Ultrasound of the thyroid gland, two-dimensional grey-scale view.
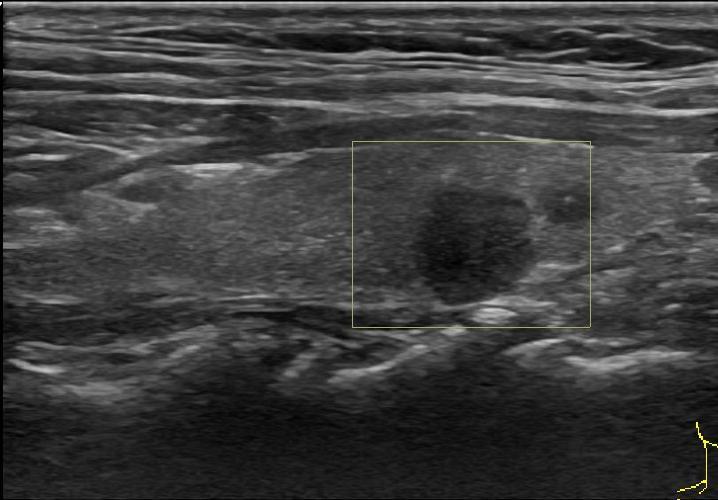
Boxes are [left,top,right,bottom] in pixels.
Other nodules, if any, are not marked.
Pathology: malignant
Location: [409,171,546,312]